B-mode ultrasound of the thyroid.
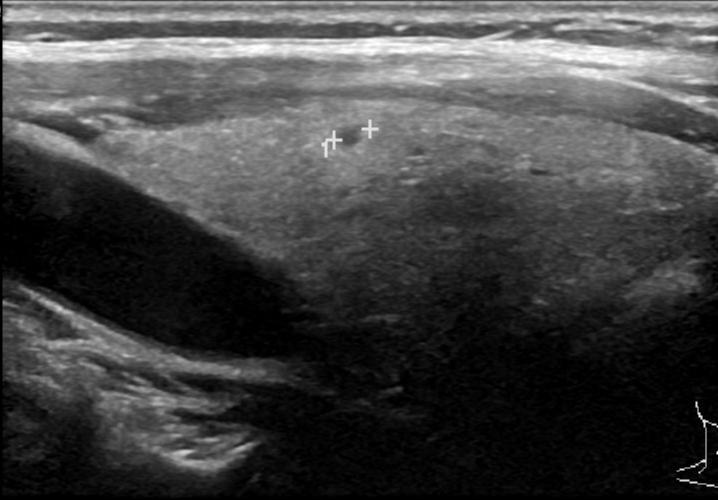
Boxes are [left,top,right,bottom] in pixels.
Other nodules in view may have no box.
A nodule lies at [336,119,367,152]. Benign on biopsy.